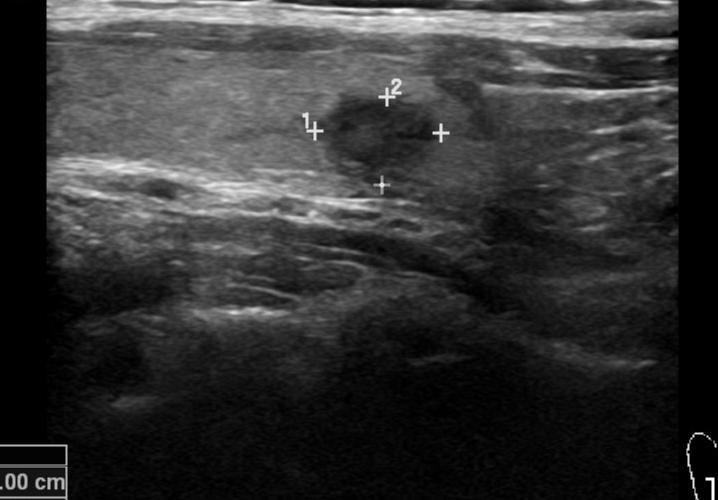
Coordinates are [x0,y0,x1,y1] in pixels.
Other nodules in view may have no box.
Neck ultrasound showing the thyroid, grey scale.
A thyroid nodule occupies [318,89,433,177]. Benign on biopsy.